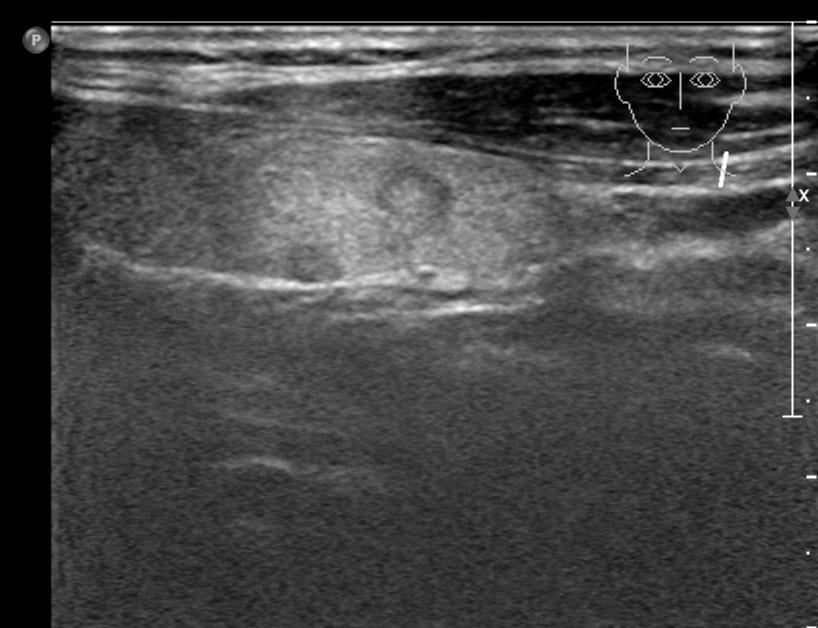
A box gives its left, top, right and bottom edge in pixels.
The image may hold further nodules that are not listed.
This is a B-mode ultrasound image of the thyroid gland.
{"nodules": [{"box": [368, 157, 460, 233]}], "biopsy": "malignant"}